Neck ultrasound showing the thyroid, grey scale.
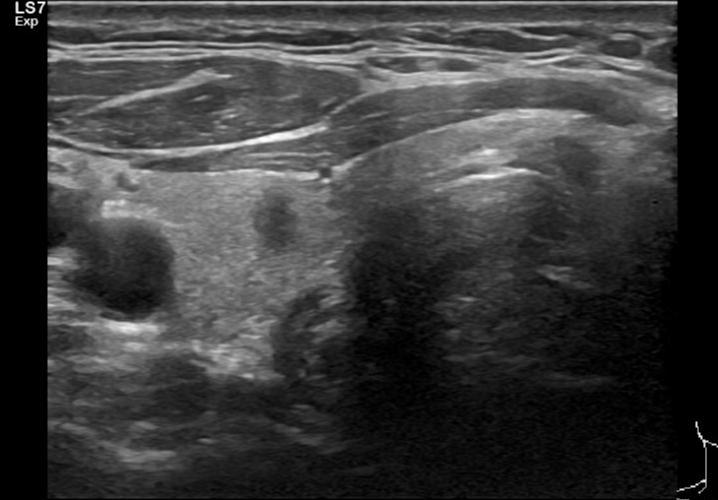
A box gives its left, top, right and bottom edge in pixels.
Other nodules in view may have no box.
Malignant nodule (biopsy-confirmed): [243, 184, 296, 259].